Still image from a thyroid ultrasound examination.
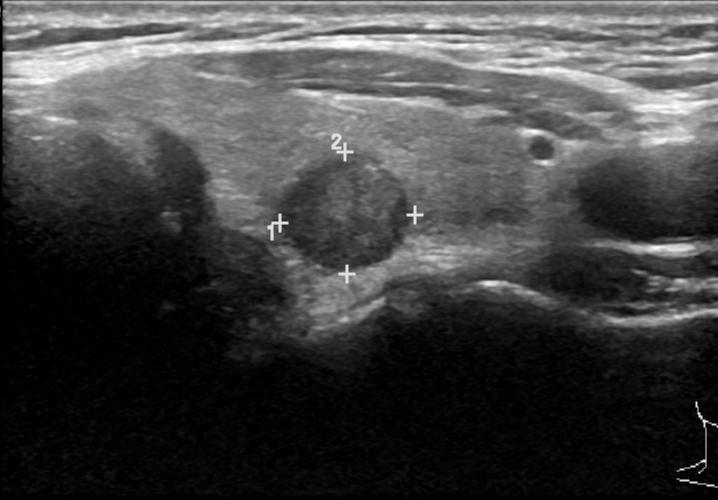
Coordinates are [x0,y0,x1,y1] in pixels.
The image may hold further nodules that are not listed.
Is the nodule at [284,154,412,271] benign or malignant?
Biopsy showed a malignant nodule.